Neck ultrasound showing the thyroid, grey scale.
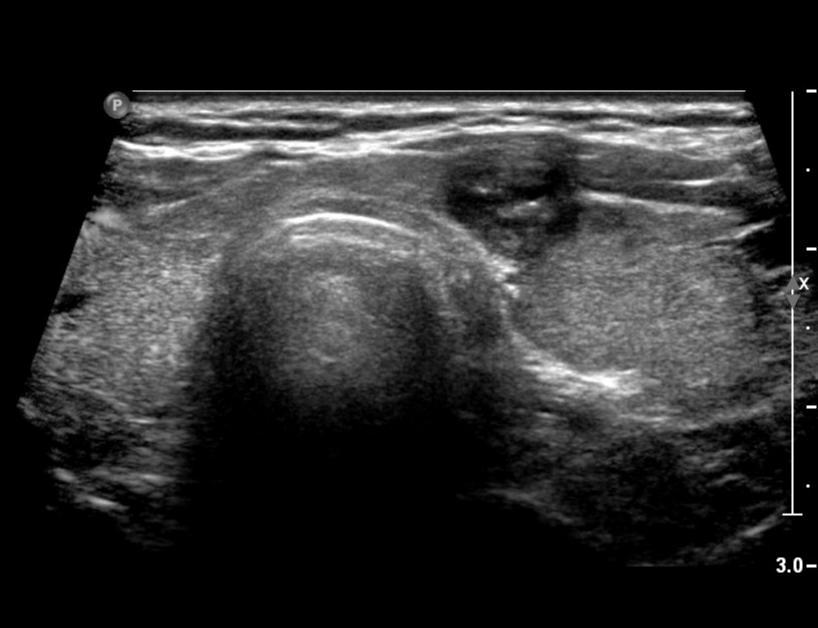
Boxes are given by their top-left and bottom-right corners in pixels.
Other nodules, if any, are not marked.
nodule box: (430,141) to (592,256)
biopsy: malignant